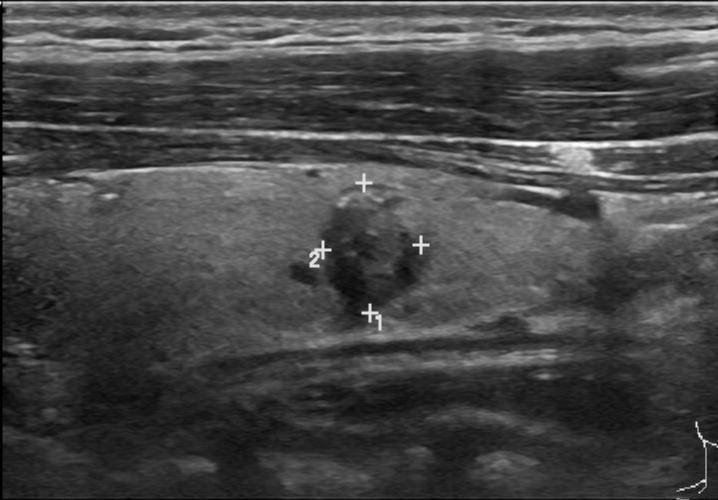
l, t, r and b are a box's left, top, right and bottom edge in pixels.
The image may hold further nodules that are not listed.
B-mode ultrasound of the thyroid.
A thyroid nodule occupies (l=327, t=188, r=417, b=313). Its width is about an eighth of the image's. Biopsy result: malignant.